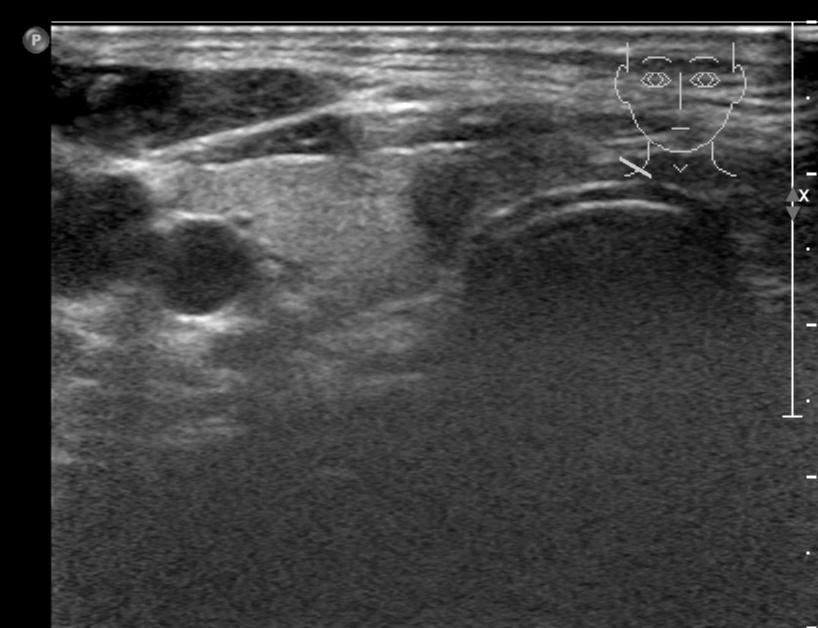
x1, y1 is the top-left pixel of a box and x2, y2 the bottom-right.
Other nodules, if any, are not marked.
Thyroid sonogram, B-mode.
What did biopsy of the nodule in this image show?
Malignant.
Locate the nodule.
The nodule is at (x1=398 y1=145 x2=491 y2=263).